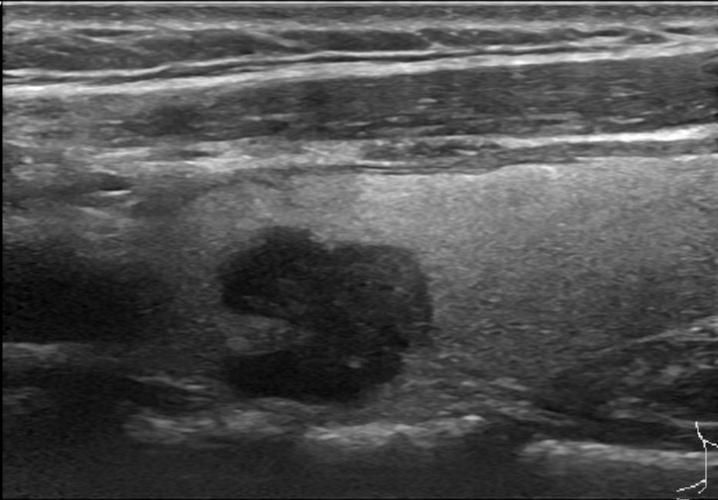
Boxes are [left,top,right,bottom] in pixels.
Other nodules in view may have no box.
Grey-scale thyroid ultrasound image.
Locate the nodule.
At [206,216,443,418].
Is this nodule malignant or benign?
Biopsy showed a malignant nodule.